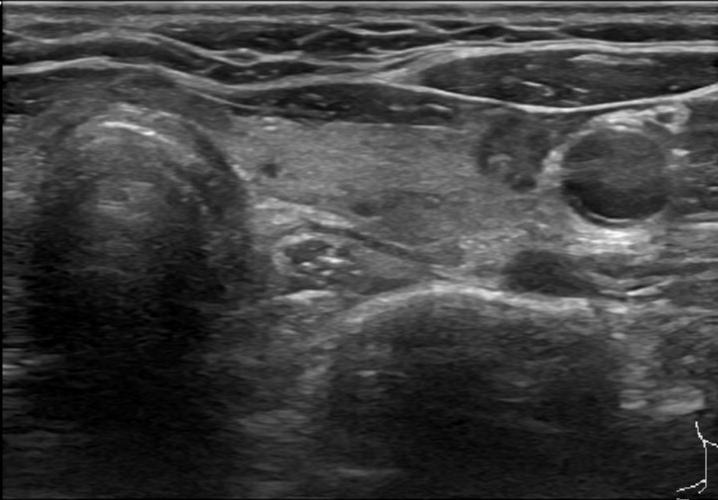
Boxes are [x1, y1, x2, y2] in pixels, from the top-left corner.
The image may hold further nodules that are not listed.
Thyroid sonogram, B-mode.
A malignant thyroid nodule, confirmed by biopsy, at [465, 101, 558, 196].